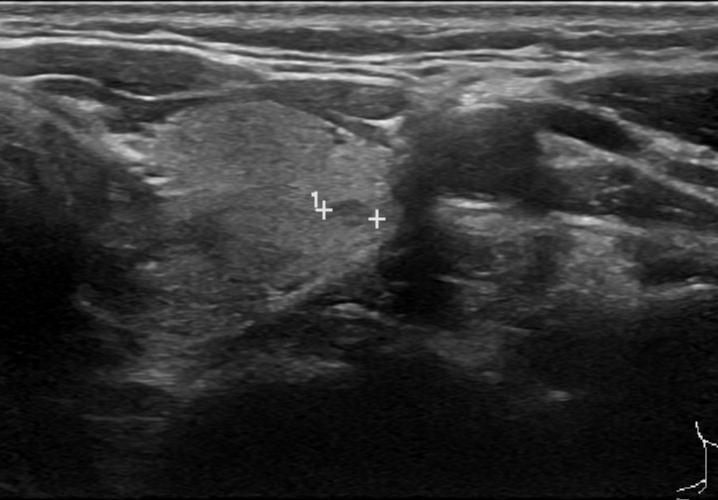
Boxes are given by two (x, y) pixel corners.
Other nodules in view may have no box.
Still image from a thyroid ultrasound examination.
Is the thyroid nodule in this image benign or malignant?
Benign on biopsy.
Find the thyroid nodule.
(330, 192)-(369, 235)